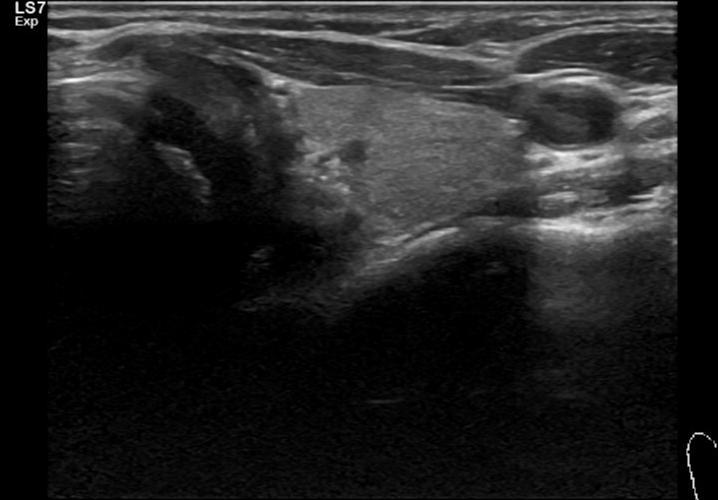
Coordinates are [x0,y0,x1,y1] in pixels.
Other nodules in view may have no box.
Grey-scale thyroid ultrasound image.
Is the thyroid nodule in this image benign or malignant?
Biopsy showed a benign nodule.
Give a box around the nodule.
At [332,131,373,171].